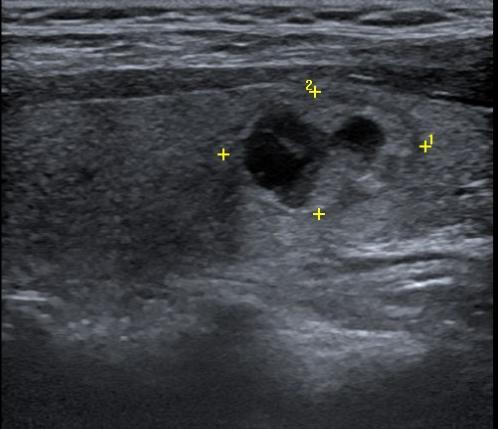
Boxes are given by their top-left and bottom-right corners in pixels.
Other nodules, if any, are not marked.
Still image from a thyroid ultrasound examination.
A benign thyroid nodule, confirmed by biopsy, at (239,95) to (420,211).